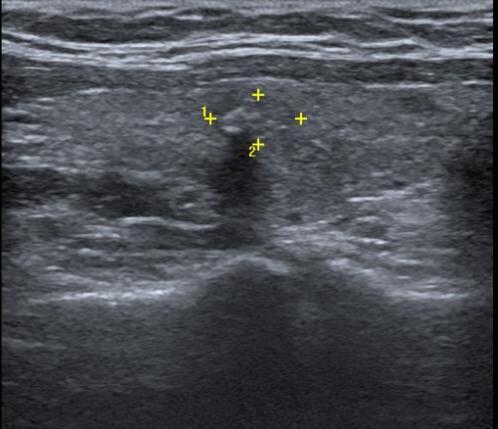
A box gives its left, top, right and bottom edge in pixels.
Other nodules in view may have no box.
Thyroid sonogram, B-mode.
{"nodules": [{"box": [214, 91, 295, 144]}], "biopsy": "benign"}